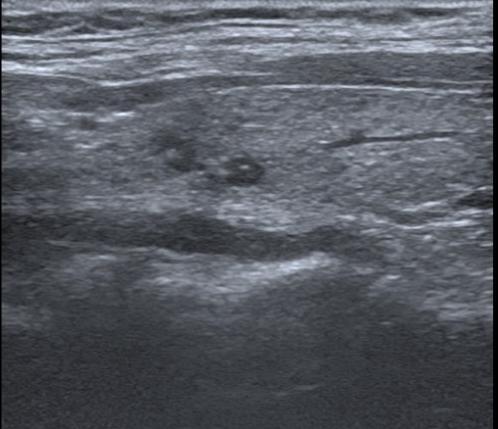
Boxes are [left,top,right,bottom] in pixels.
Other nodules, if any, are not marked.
Still image from a thyroid ultrasound examination.
A benign thyroid nodule, confirmed by biopsy, at [218,153,270,187]. Its width is about a tenth of the image's.